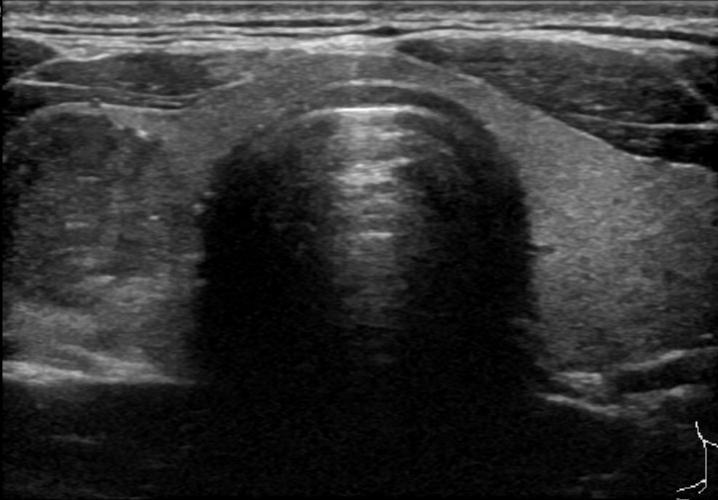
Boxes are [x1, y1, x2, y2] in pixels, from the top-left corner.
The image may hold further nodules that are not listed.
Ultrasound of the thyroid gland, two-dimensional grey-scale view.
Finding: The nodule is at [1, 103, 192, 307].
Outcome: Malignant.